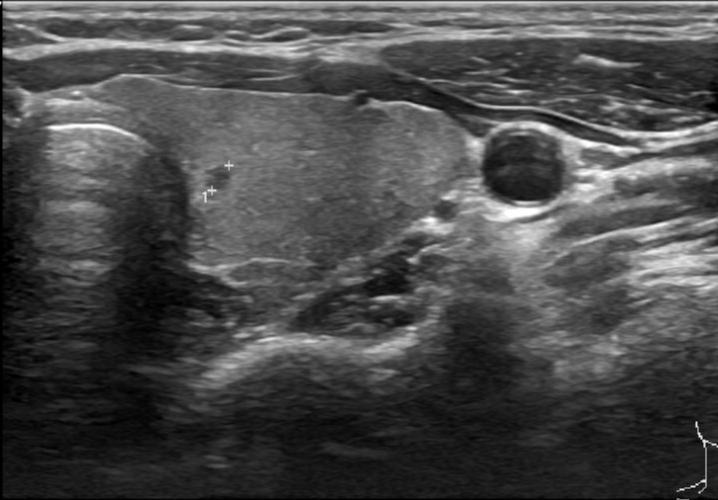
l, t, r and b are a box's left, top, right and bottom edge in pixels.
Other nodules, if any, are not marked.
Neck ultrasound showing the thyroid, grey scale.
Finding: A thyroid nodule occupies (l=203, t=159, r=233, b=194).
Outcome: Benign.